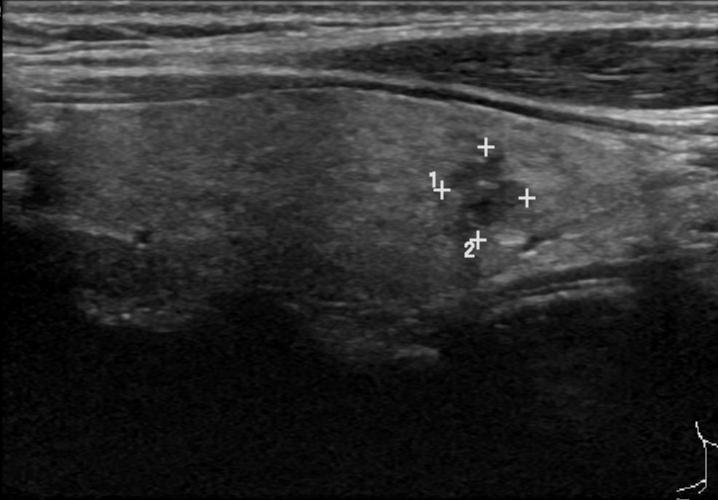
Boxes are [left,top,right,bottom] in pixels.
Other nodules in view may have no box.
This is a B-mode ultrasound image of the thyroid gland.
A malignant thyroid nodule, confirmed by biopsy, at [443,145,527,237]. It spans about an eighth of the image width.